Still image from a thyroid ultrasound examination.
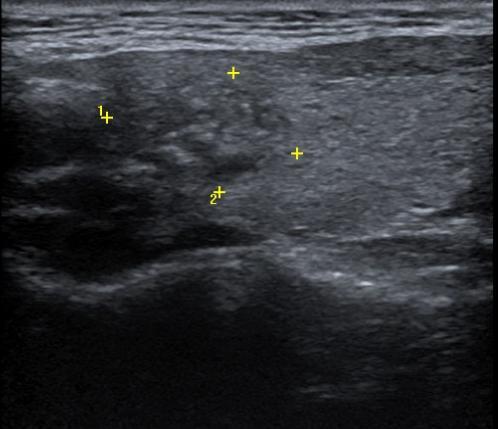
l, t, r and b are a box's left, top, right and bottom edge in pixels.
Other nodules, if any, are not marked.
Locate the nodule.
At (l=108, t=75, r=289, b=185).
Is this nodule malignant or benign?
Malignant.